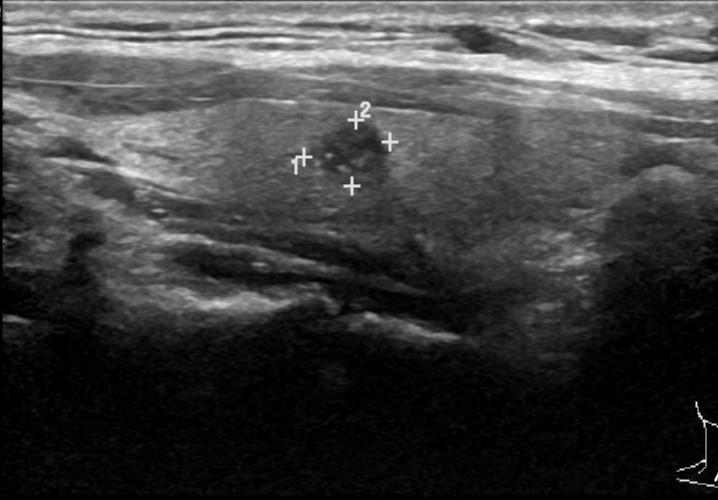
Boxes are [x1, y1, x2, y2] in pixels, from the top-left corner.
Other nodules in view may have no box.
This is a B-mode ultrasound image of the thyroid gland.
{"nodules": [{"box": [307, 118, 387, 180]}], "biopsy": "benign"}